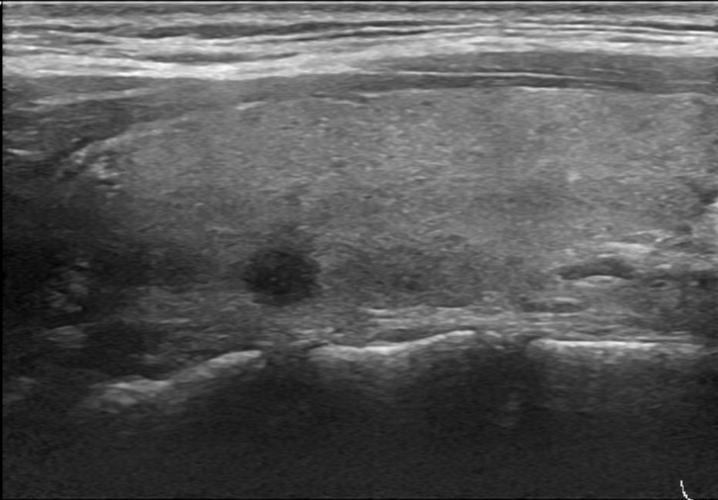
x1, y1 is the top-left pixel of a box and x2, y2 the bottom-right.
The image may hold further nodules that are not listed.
This is a B-mode ultrasound image of the thyroid gland.
Findings: Thyroid nodule at (x1=236 y1=236 x2=325 y2=311).
Pathology: Malignant.